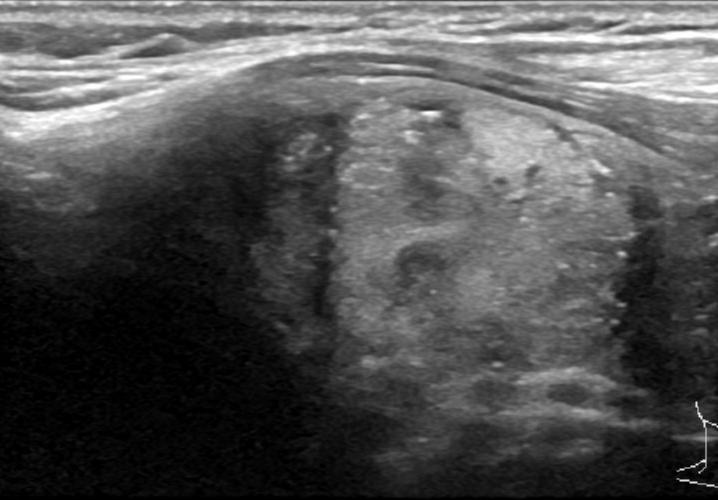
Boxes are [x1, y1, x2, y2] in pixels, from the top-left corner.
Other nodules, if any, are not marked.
Grey-scale thyroid ultrasound image.
A thyroid nodule is seen at [306, 83, 654, 385]. It spans about half of the image width. Biopsy showed it to be malignant.